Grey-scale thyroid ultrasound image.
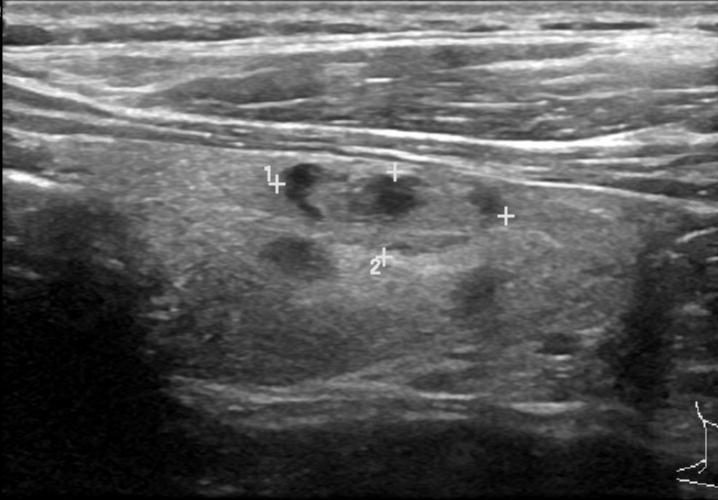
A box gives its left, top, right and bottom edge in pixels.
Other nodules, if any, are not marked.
{"nodules": [{"box": [280, 158, 501, 248]}], "biopsy": "benign"}